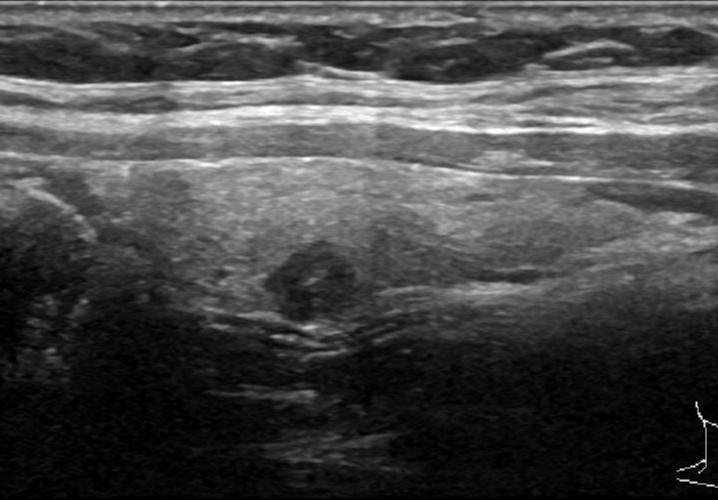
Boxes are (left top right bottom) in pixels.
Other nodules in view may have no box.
This is a B-mode ultrasound image of the thyroid gland.
At (258 238 366 330) there is a thyroid nodule that proved malignant on biopsy.